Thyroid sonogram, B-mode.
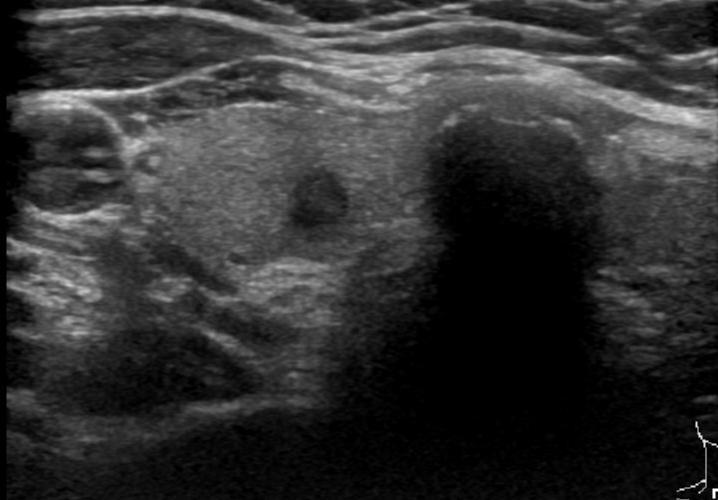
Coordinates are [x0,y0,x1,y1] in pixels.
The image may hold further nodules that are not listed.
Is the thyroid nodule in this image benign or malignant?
Malignant on biopsy.
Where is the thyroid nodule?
The nodule is at [272,158,365,246].